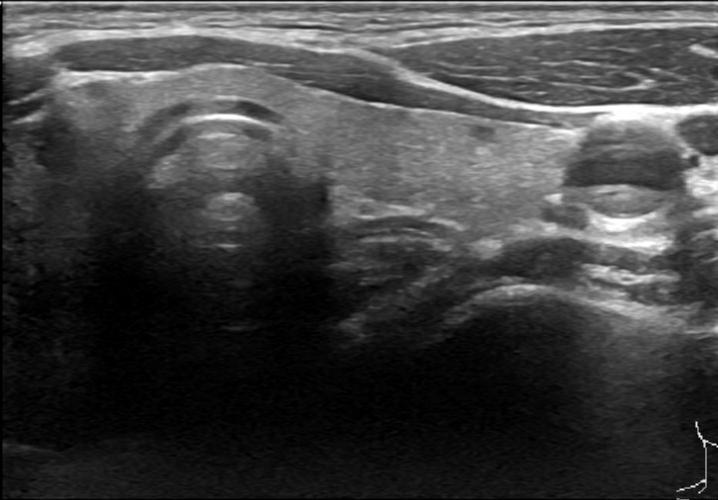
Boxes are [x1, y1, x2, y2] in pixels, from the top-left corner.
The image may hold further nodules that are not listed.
Grey-scale thyroid ultrasound image.
{"nodules": [{"box": [463, 115, 503, 149]}], "biopsy": "benign"}